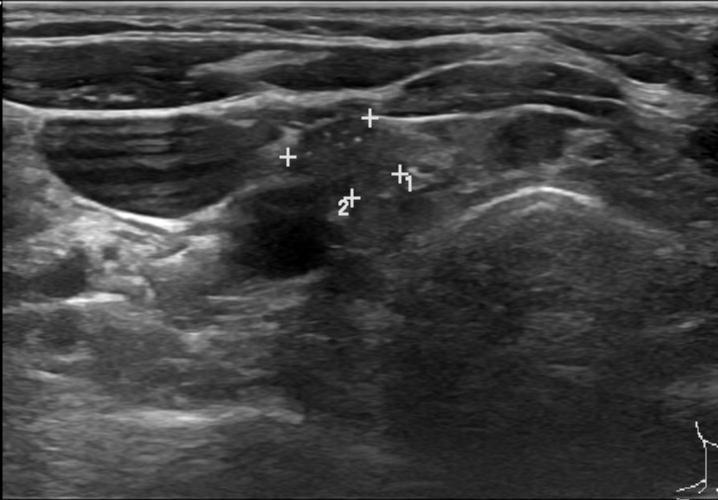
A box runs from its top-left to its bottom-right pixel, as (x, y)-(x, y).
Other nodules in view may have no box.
Neck ultrasound showing the thyroid, grey scale.
Nodule: (295, 111)-(397, 196)
Biopsy result: malignant